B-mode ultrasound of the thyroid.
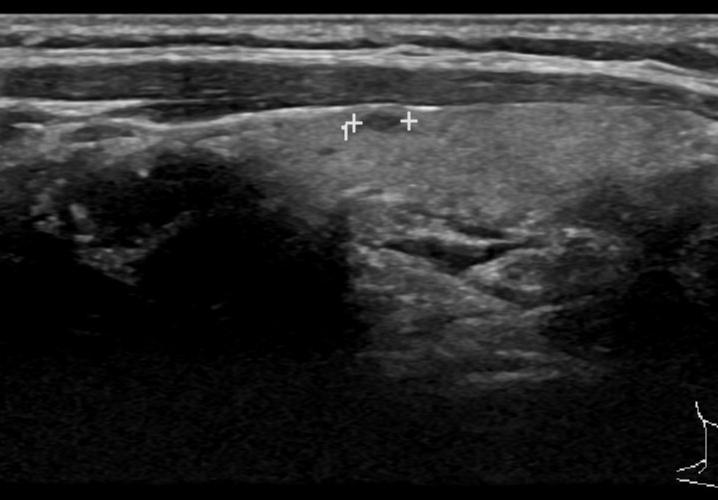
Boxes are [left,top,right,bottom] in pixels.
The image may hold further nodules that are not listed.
Finding: There is a thyroid nodule at [358,103,404,135].
Outcome: Benign nodule.